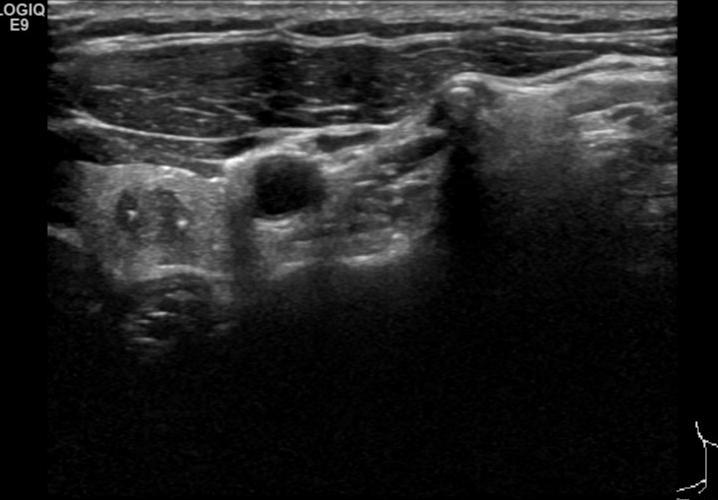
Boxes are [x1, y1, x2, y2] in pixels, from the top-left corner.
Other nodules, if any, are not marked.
Grey-scale thyroid ultrasound image.
{"nodules": [{"box": [106, 182, 199, 254]}], "biopsy": "malignant"}